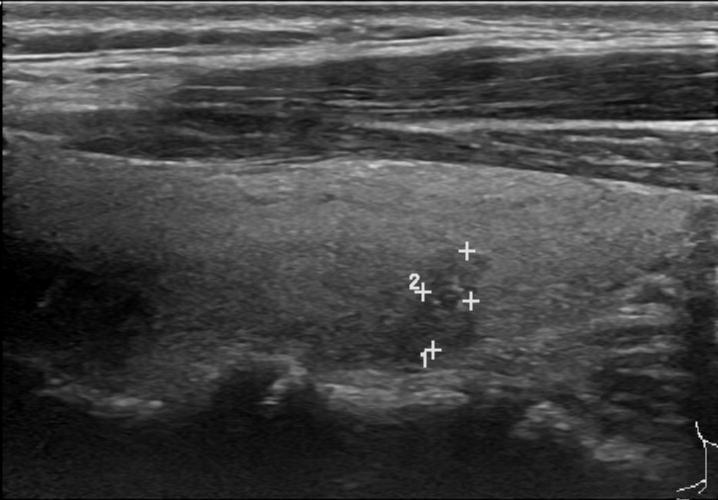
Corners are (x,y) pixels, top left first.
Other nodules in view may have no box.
B-mode ultrasound of the thyroid.
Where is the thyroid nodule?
(422,247) to (466,340)
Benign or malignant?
Biopsy showed a malignant nodule.